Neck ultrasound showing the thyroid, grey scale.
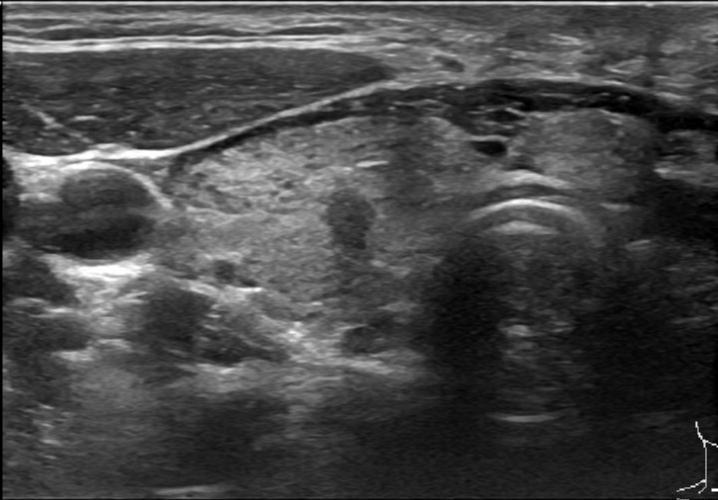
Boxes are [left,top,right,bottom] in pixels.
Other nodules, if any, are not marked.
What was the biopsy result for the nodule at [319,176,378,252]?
Malignant.